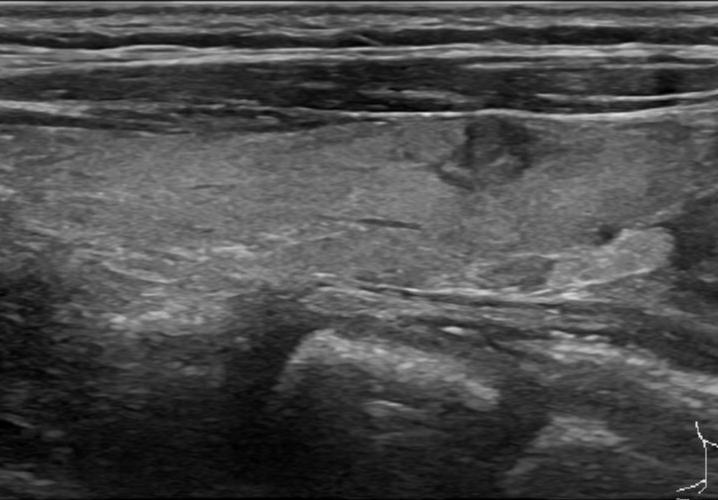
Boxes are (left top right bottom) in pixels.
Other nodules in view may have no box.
Ultrasound of the thyroid gland, two-dimensional grey-scale view.
Ultrasound: The nodule is at (424 106 542 203). It spans about a sixth of the image width.
Biopsy: Malignant nodule.